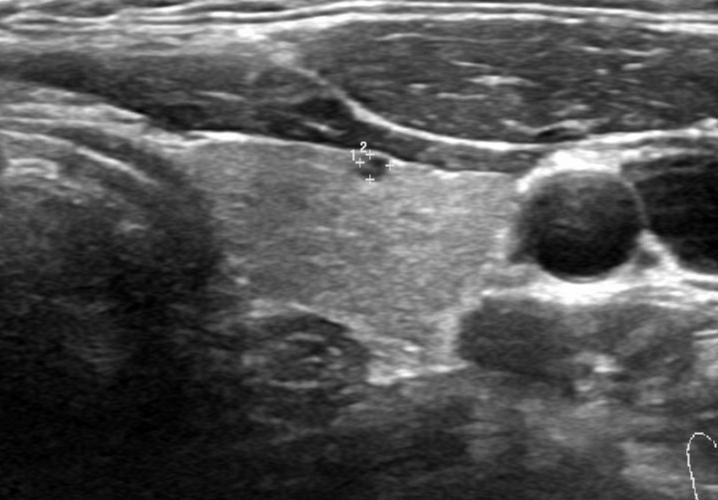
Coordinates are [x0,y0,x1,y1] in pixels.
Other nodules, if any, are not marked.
Thyroid sonogram, B-mode.
At [357,155,393,179] there is a thyroid nodule that proved benign on biopsy.